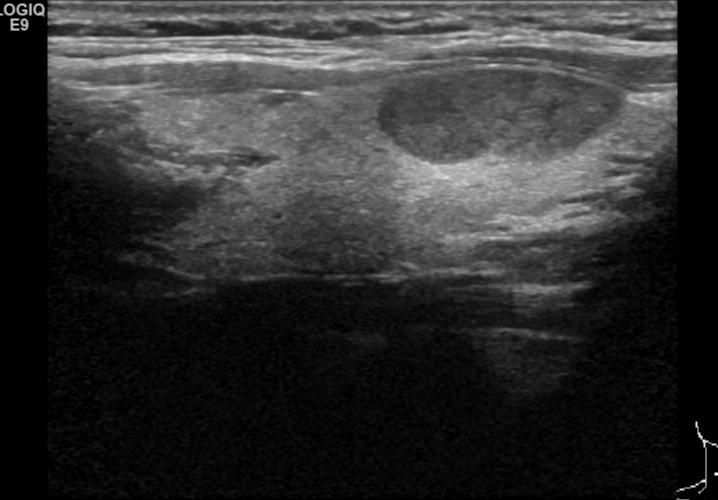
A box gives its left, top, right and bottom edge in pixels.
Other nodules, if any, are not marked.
This is a B-mode ultrasound image of the thyroid gland.
{"nodules": [{"box": [382, 66, 625, 174]}], "biopsy": "benign"}